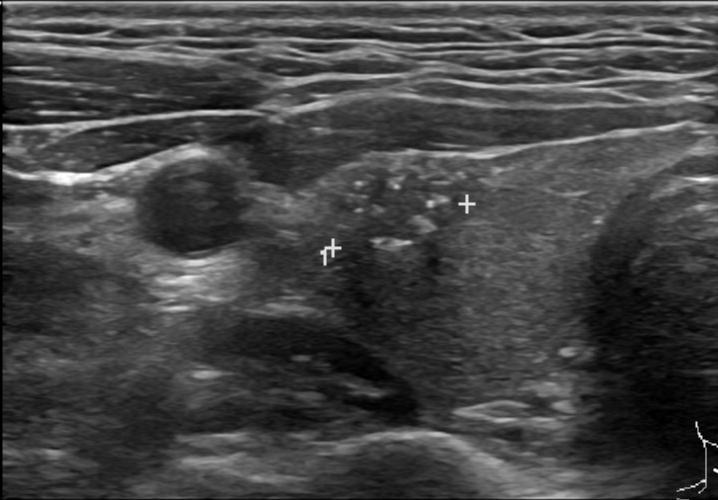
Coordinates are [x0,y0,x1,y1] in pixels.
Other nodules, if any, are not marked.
Still image from a thyroid ultrasound examination.
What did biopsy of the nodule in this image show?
Malignant.
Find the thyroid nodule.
The nodule is at [326,162,465,263].